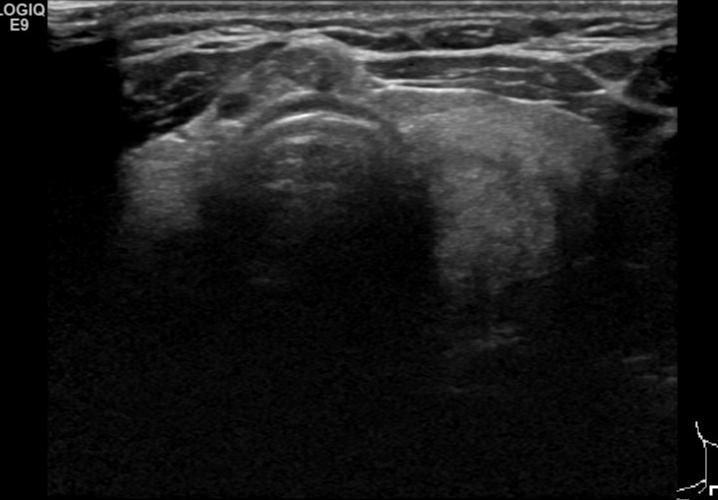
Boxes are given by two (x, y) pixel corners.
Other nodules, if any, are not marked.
Ultrasound of the thyroid gland, two-dimensional grey-scale view.
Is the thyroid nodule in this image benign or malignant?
Malignant on biopsy.
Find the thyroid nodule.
(268, 37)-(359, 100)